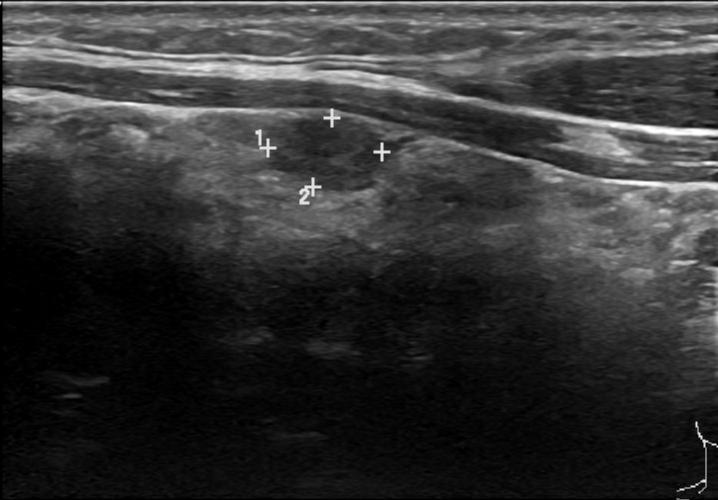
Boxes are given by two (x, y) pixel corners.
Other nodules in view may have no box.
Grey-scale thyroid ultrasound image.
Pathology: benign
Location: (267, 109)-(384, 192)